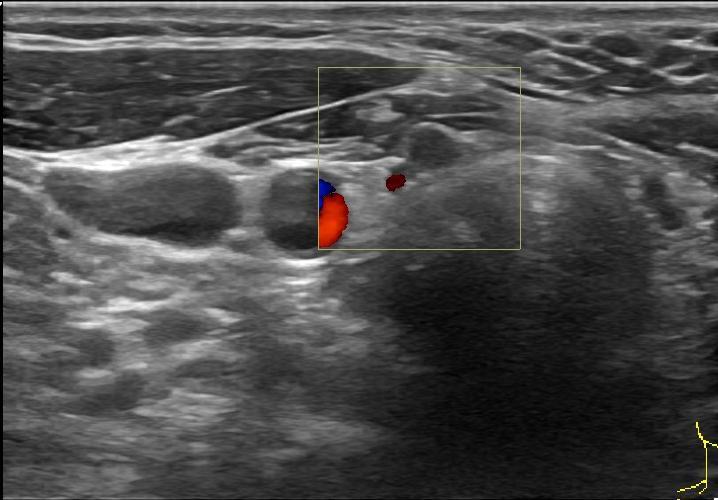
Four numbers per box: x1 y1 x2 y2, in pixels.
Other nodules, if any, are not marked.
Thyroid ultrasound.
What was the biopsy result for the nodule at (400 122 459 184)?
It was benign on biopsy.